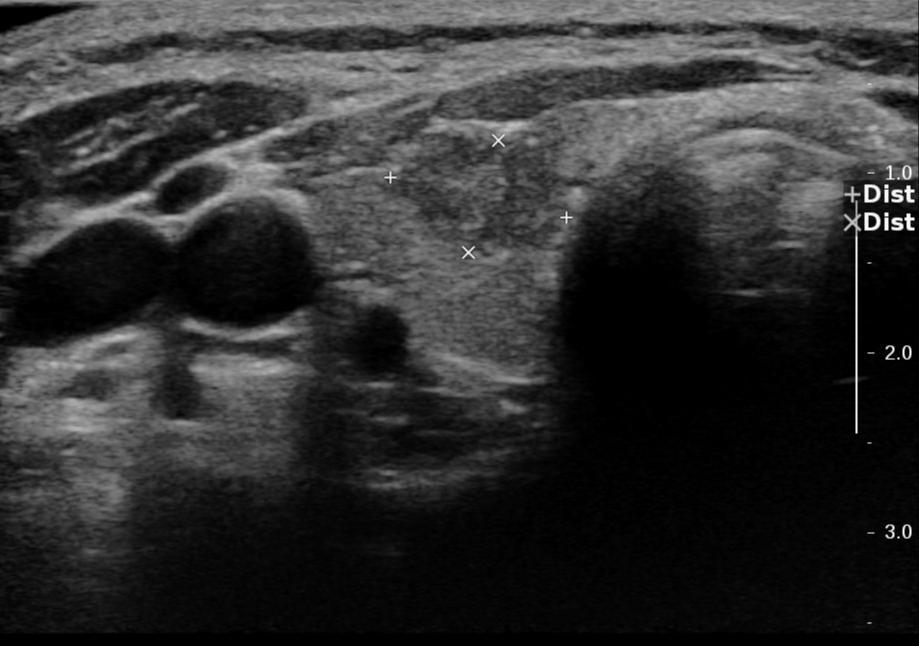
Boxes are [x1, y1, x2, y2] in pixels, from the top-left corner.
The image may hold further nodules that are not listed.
Thyroid sonogram, B-mode.
Findings: A thyroid nodule is seen at [390, 115, 562, 251].
Pathology: Malignant nodule.